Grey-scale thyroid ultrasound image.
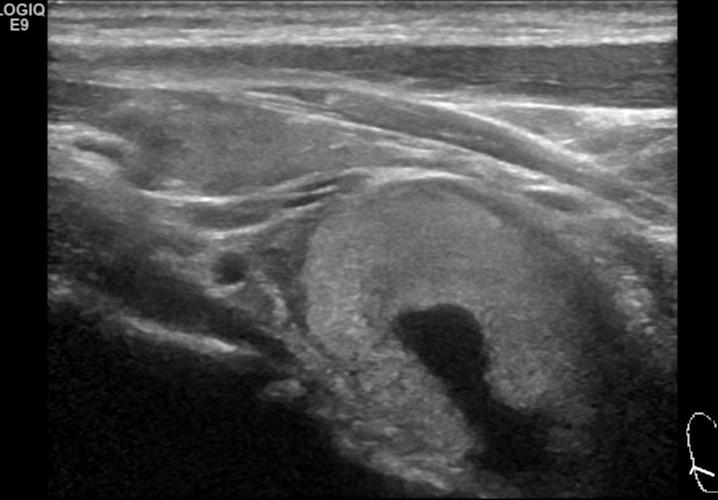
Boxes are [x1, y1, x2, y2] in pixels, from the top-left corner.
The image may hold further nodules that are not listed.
A thyroid nodule occupies [286, 186, 606, 475]. The biopsy-confirmed diagnosis is benign.